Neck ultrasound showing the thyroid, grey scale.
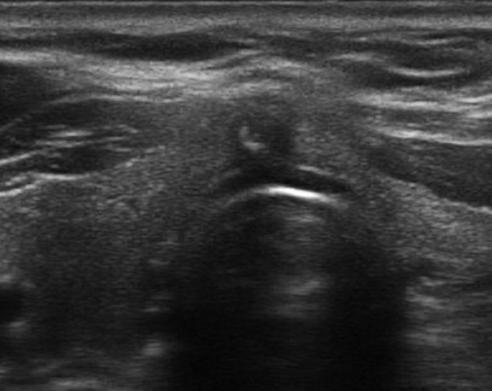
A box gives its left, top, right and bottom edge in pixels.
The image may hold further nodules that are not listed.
Ultrasound: The nodule is at [221, 96, 300, 172].
Biopsy: Malignant nodule.